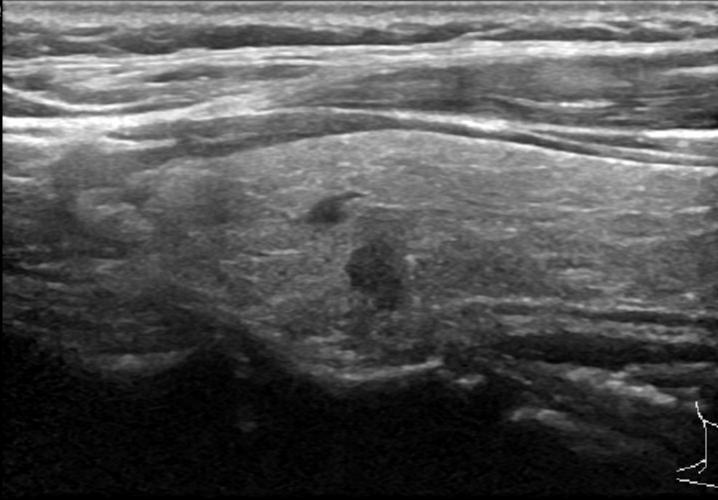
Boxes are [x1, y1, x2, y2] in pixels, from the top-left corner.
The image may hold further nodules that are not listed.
Thyroid sonogram, B-mode.
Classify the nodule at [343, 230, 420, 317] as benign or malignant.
It was malignant on biopsy.